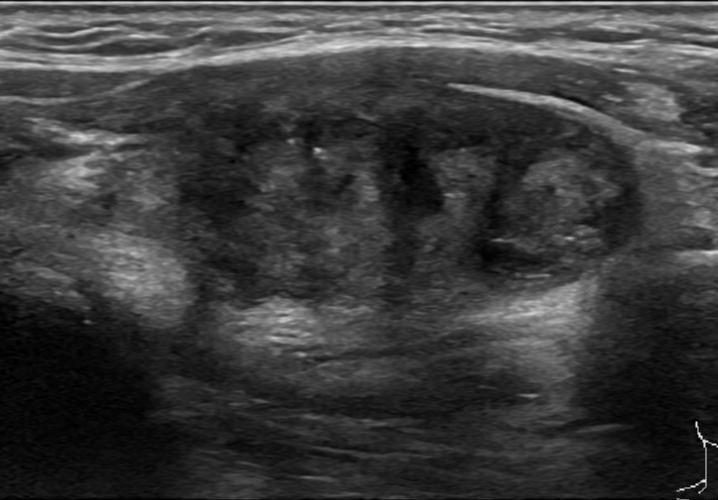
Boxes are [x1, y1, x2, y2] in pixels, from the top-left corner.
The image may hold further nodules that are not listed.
Neck ultrasound showing the thyroid, grey scale.
A thyroid nodule is seen at [167, 93, 658, 325]. Biopsy confirmed a malignant nodule.